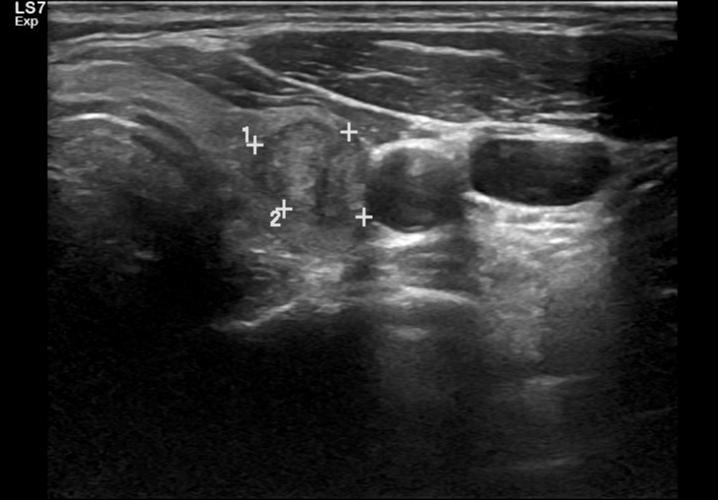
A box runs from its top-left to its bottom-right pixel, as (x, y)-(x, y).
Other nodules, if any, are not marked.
Still image from a thyroid ultrasound examination.
At (260, 113)-(364, 224) there is a thyroid nodule that proved malignant on biopsy. Its width is about an eighth of the image's.